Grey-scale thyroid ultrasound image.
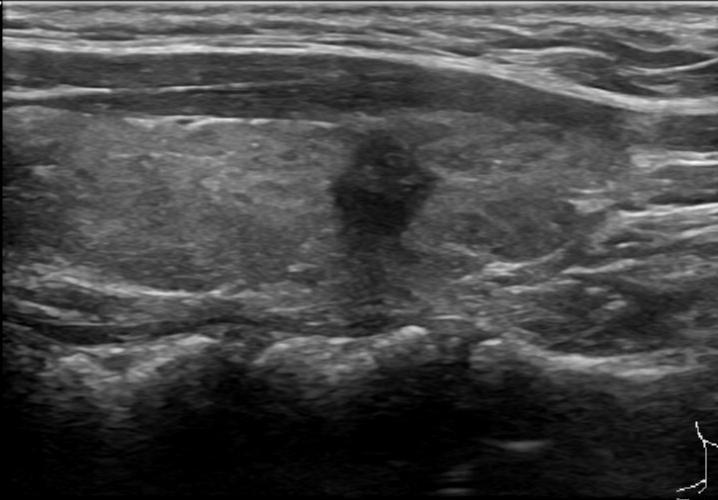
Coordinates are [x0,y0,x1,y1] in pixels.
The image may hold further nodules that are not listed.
Findings: A thyroid nodule occupies [321,118,443,256].
Pathology: Malignant.